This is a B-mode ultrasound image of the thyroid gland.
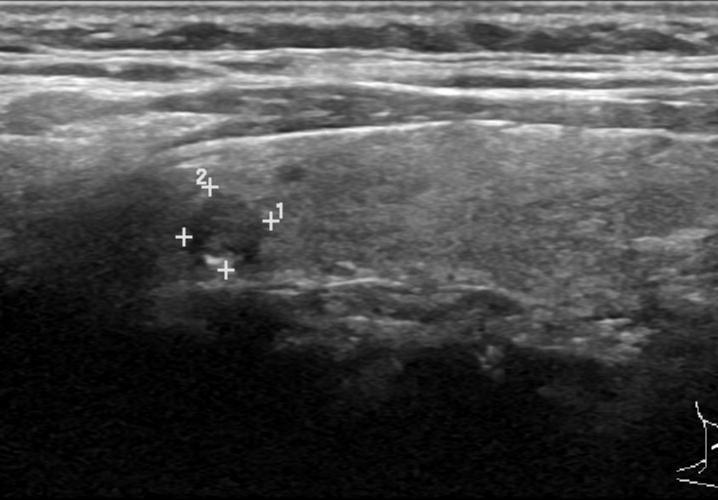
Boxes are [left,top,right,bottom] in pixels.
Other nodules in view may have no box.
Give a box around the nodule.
At [183,189,264,270].
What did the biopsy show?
Malignant.